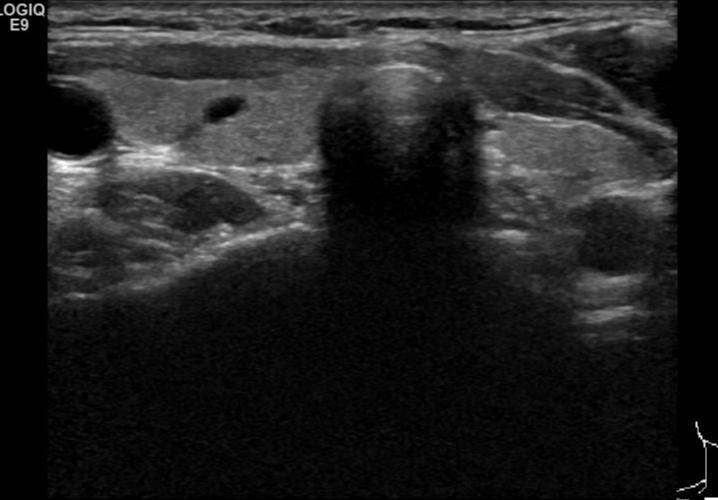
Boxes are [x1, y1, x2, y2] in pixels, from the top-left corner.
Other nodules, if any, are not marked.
B-mode ultrasound of the thyroid.
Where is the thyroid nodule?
[196, 87, 247, 129]
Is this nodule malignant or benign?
Benign.